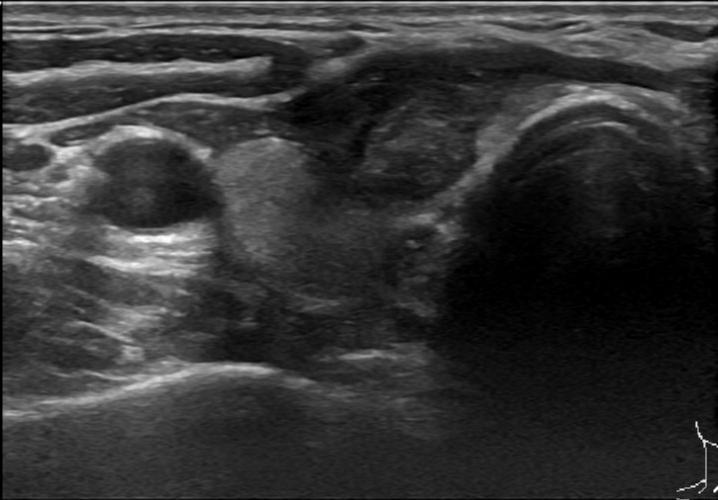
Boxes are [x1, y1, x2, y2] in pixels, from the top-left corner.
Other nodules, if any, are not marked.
Neck ultrasound showing the thyroid, grey scale.
Malignant nodule (biopsy-confirmed): [283, 77, 504, 210].